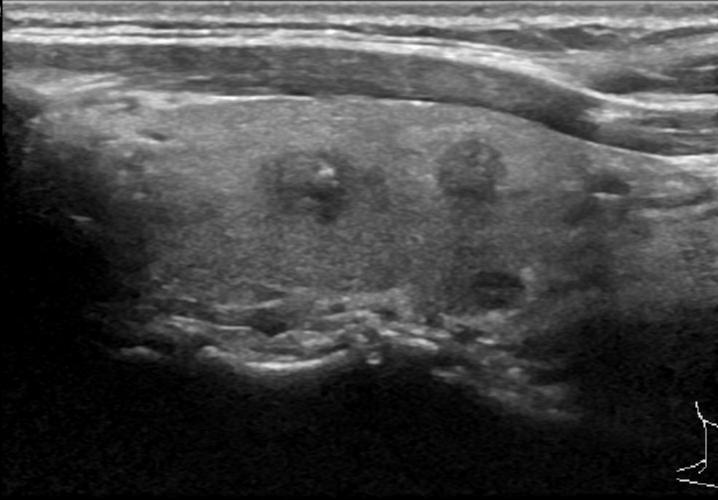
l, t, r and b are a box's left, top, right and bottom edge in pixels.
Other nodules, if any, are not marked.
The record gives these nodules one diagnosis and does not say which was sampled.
This is a B-mode ultrasound image of the thyroid gland.
Two nodules are marked, from left to right: (l=264, t=144, r=352, b=227); (l=422, t=133, r=514, b=215). The diagnosis recorded for this image is malignant.